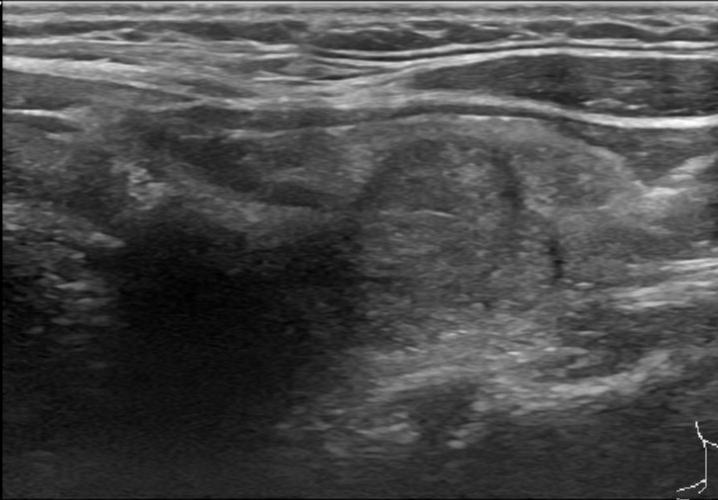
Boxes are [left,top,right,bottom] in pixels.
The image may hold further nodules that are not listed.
B-mode thyroid ultrasound.
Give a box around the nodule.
At [337,131,566,339].
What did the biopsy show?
Malignant on biopsy.